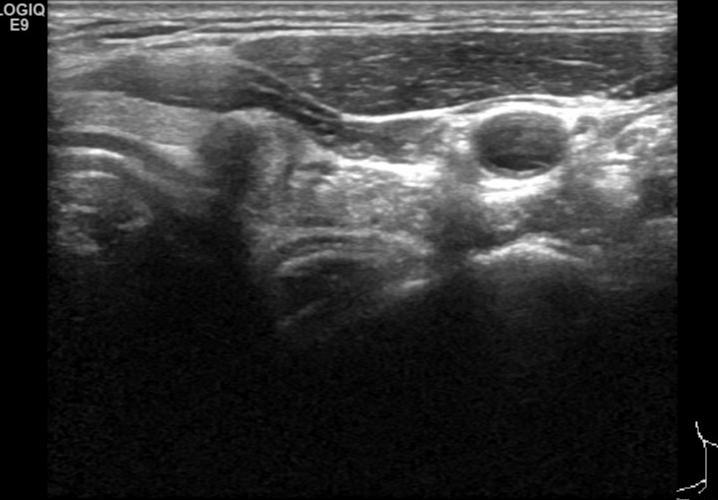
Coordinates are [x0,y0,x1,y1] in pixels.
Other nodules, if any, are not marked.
Neck ultrasound showing the thyroid, grey scale.
Nodule: [194,103,294,202]
Biopsy result: malignant